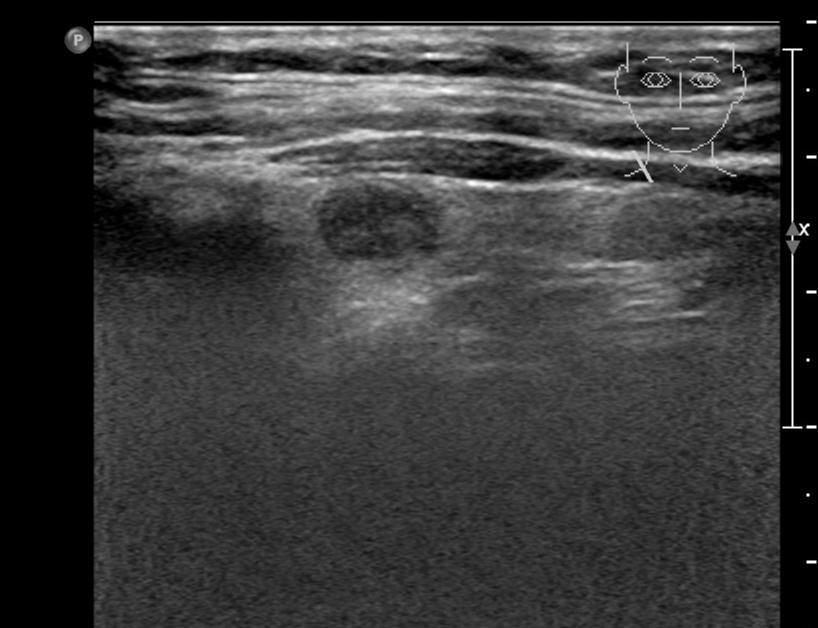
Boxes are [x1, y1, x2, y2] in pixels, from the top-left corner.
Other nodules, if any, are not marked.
B-mode ultrasound of the thyroid.
Finding: A nodule lies at [309, 164, 448, 269].
Outcome: Malignant.